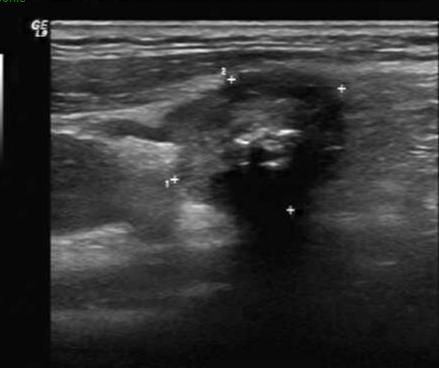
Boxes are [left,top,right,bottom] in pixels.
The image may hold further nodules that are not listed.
B-mode thyroid ultrasound.
nodule box: [163,73,354,216]
biopsy: malignant